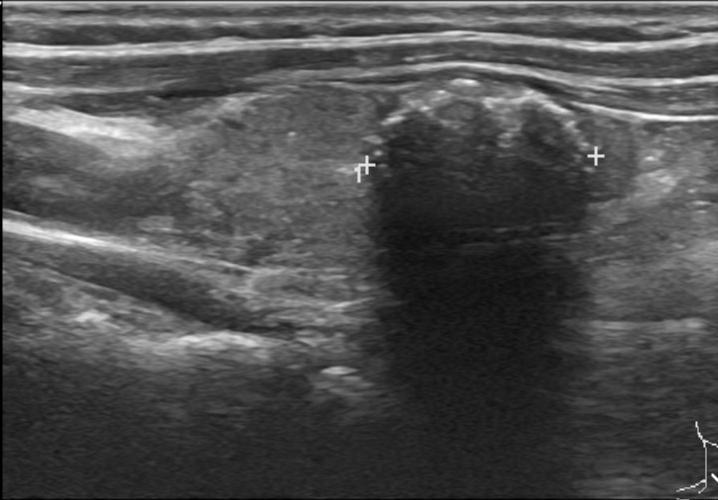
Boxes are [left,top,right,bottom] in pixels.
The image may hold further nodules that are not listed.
B-mode thyroid ultrasound.
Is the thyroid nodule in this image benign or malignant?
Malignant on biopsy.
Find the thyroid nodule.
[373,69,592,221]